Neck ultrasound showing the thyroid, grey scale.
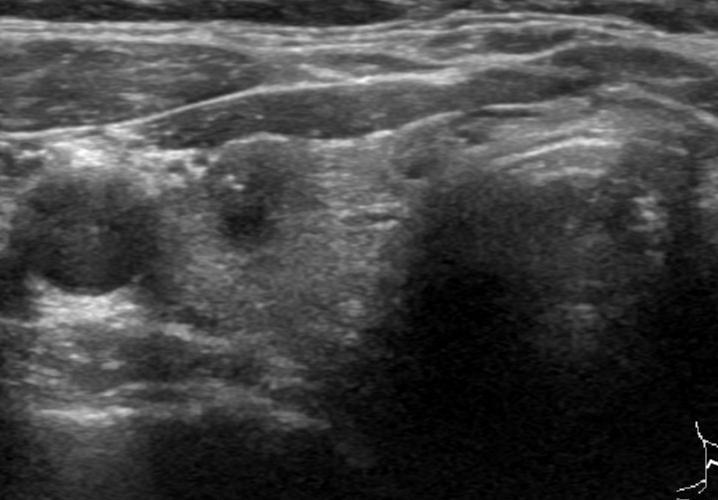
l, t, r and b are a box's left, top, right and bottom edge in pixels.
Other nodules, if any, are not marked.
The nodule is at (l=200, t=132, r=291, b=256). The biopsy-confirmed diagnosis is malignant.